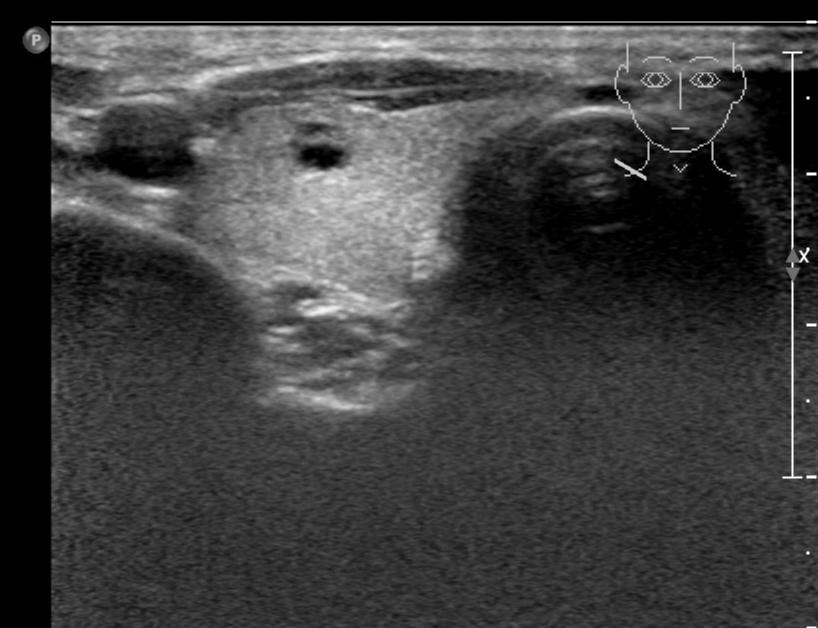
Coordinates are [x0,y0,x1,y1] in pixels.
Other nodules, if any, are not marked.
Grey-scale thyroid ultrasound image.
A thyroid nodule is seen at [284,132,363,177]. Biopsy confirmed a benign nodule.